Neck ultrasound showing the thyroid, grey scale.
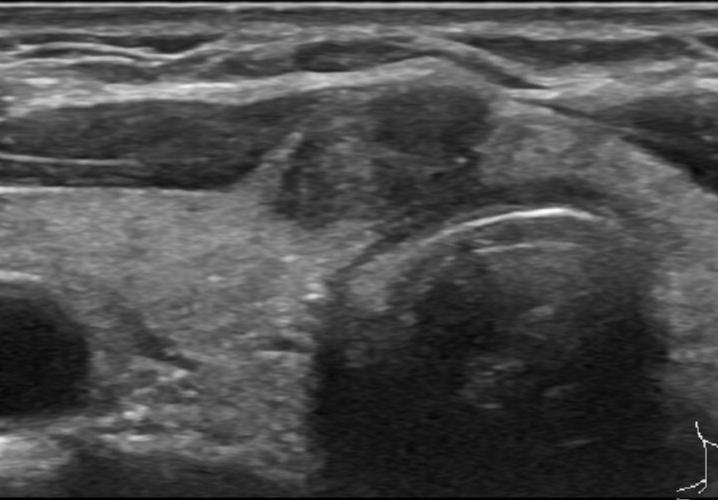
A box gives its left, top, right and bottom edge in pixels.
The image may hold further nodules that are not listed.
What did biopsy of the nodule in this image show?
Malignant.
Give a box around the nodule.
The nodule is at [267, 82, 505, 232].